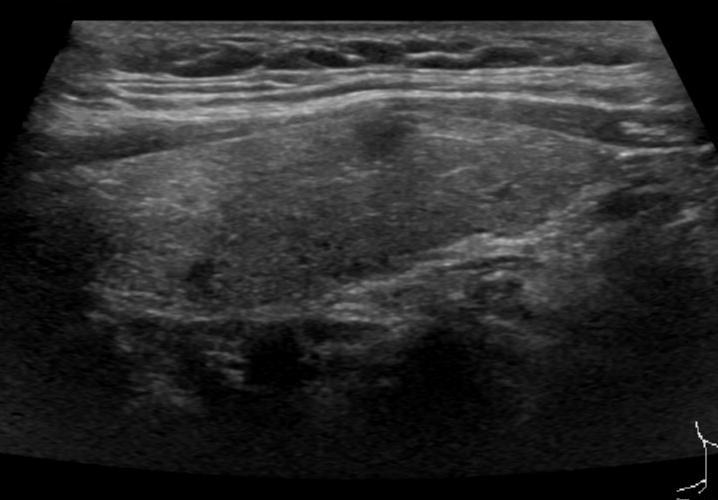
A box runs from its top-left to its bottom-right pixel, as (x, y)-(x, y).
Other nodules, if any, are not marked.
Grey-scale thyroid ultrasound image.
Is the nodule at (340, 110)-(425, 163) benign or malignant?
Malignant on biopsy.